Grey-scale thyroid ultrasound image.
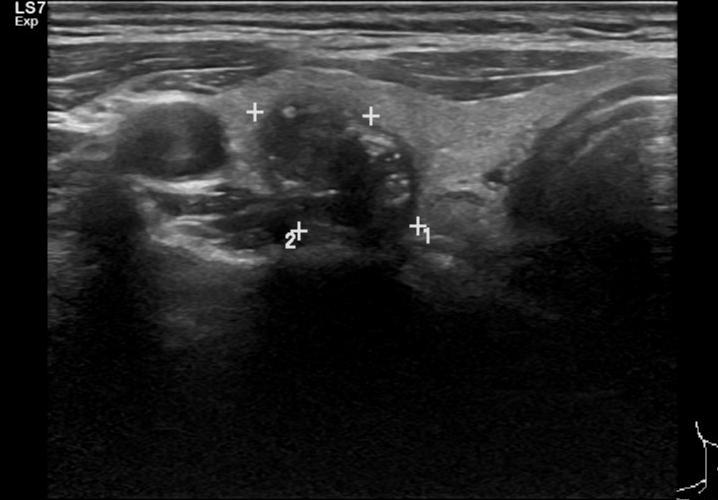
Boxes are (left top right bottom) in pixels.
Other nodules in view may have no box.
A malignant thyroid nodule, confirmed by biopsy, at (259 94 414 236).